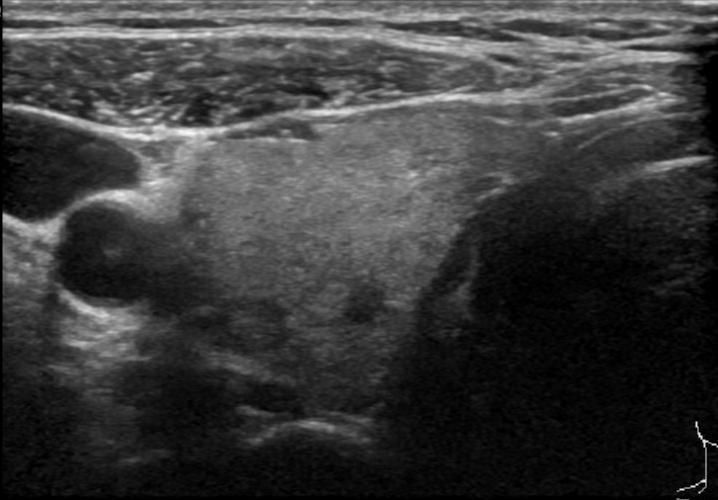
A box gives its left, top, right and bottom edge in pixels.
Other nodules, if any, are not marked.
This is a B-mode ultrasound image of the thyroid gland.
Thyroid nodule at [337, 271, 390, 333]. Biopsy result: malignant.